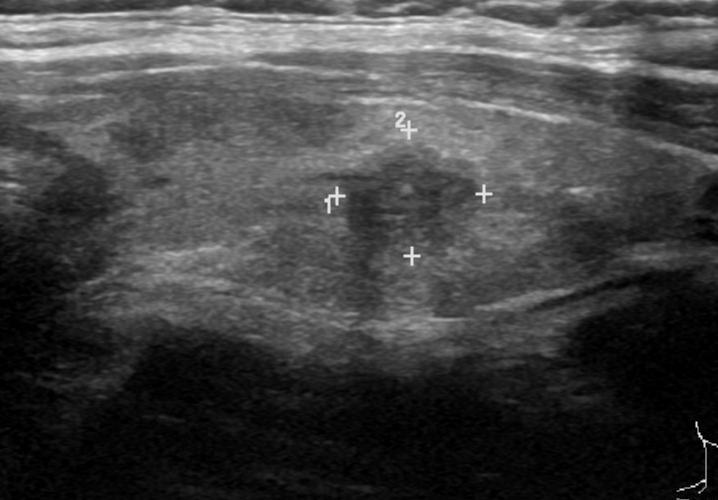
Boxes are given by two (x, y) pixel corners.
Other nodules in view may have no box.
B-mode ultrasound of the thyroid.
The nodule is at (342, 135)-(478, 258). Its width is about a fifth of the image's. Malignant on biopsy.